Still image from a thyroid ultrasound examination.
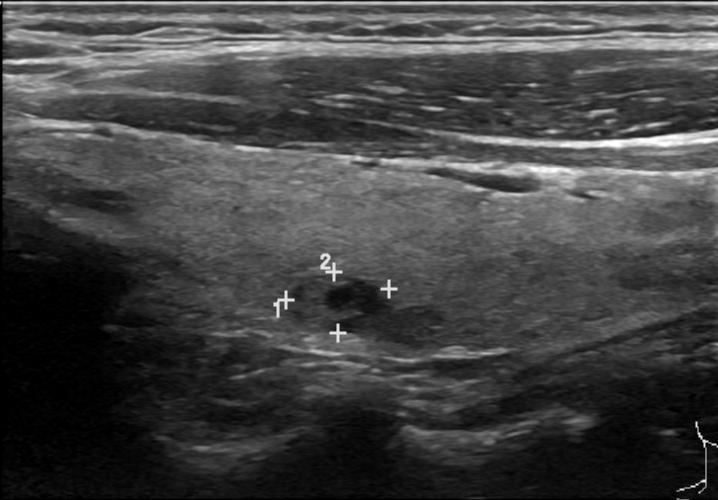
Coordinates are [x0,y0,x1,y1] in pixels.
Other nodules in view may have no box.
Findings: The nodule is at [288,271,382,332].
Pathology: Benign nodule.